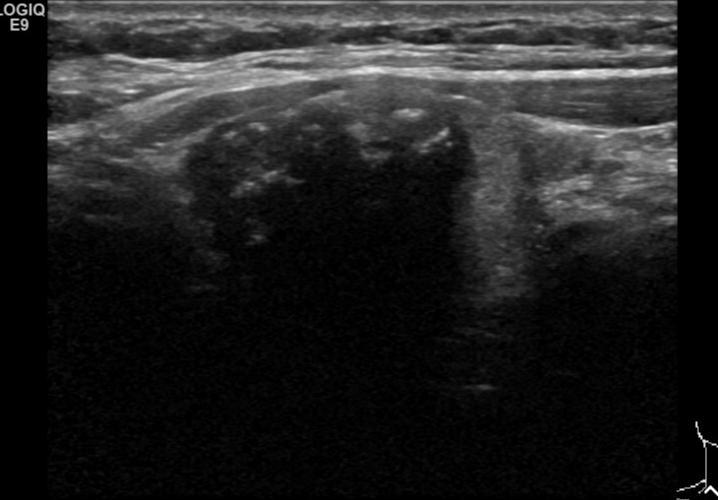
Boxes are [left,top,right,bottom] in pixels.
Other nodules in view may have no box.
This is a B-mode ultrasound image of the thyroid gland.
Thyroid nodule at [173,79,493,222]. Its width is about two fifths of the image's. Biopsy confirmed a malignant nodule.